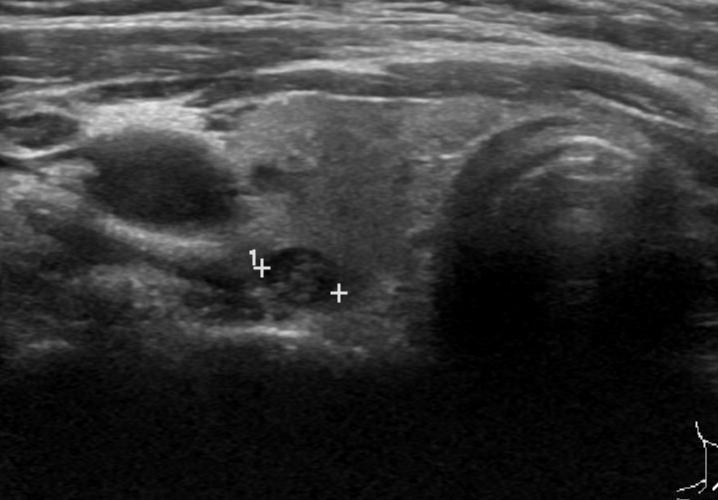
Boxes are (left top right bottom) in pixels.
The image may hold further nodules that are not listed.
B-mode ultrasound of the thyroid.
Biopsy-proven benign nodule at (267 236 333 323).